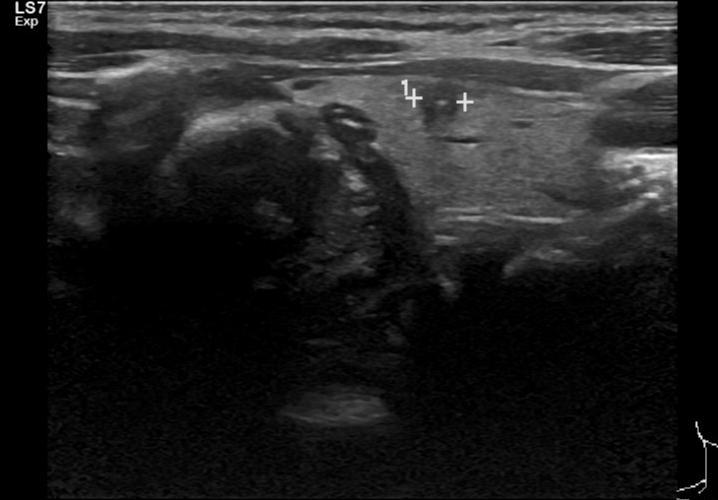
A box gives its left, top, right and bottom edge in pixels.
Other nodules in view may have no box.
Ultrasound of the thyroid gland, two-dimensional grey-scale view.
Finding: A thyroid nodule occupies [417, 75, 460, 137]. Its width is under a tenth of the image's.
Outcome: Malignant.